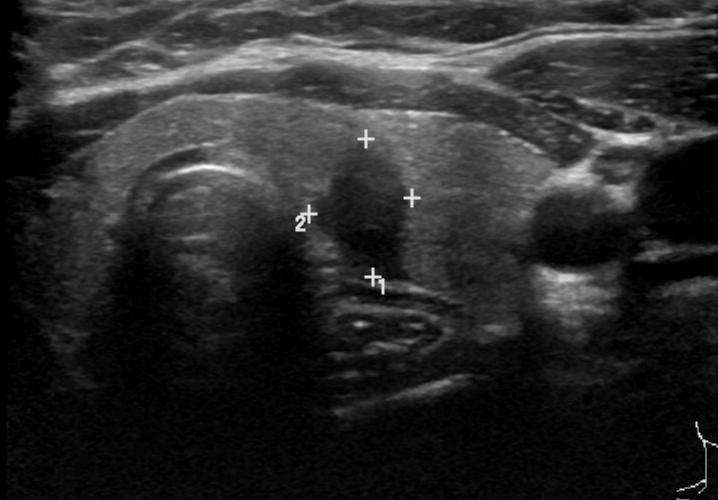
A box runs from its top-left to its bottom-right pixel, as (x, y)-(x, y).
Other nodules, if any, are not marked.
Still image from a thyroid ultrasound examination.
At (318, 135)-(406, 271) there is a thyroid nodule that proved malignant on biopsy.